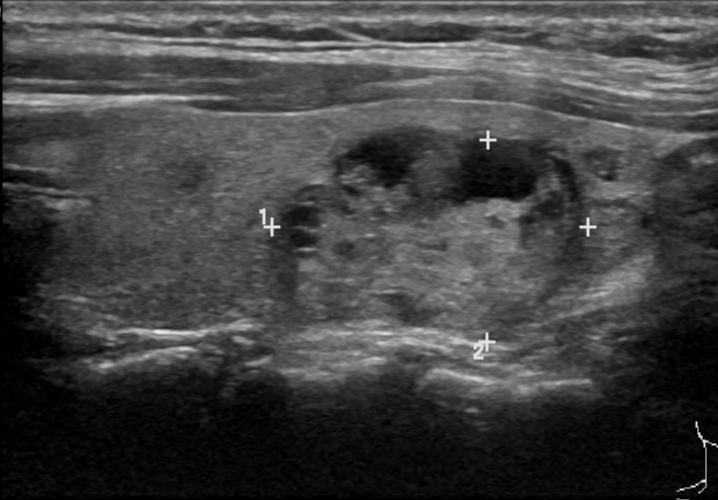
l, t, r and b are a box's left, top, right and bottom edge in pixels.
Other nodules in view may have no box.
Grey-scale thyroid ultrasound image.
A thyroid nodule occupies (l=265, t=112, r=586, b=333). The biopsy-confirmed diagnosis is malignant.